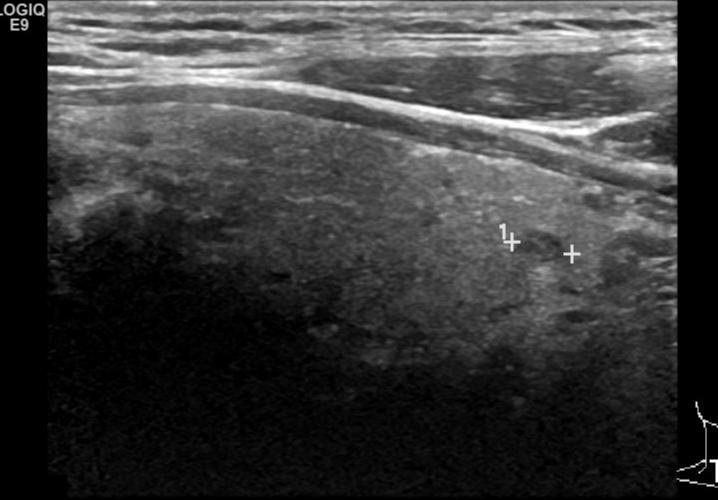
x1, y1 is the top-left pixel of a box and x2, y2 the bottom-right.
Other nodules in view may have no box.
This is a B-mode ultrasound image of the thyroid gland.
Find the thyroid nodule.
At (x1=518 y1=219 x2=562 y2=264).
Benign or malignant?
Benign on biopsy.